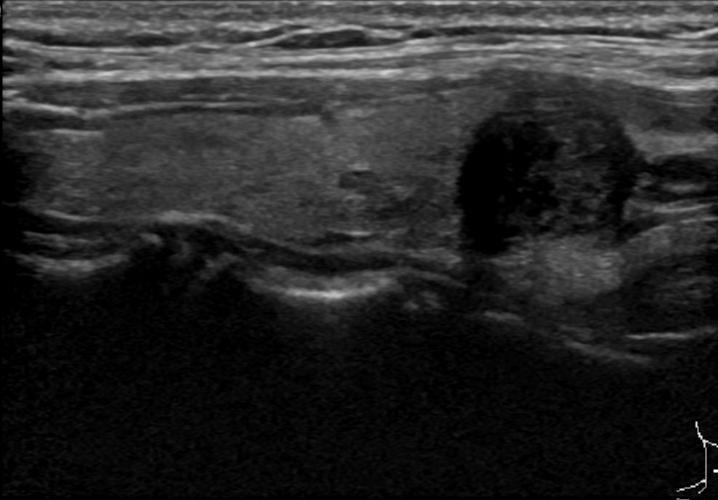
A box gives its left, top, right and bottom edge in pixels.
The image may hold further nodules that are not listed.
Still image from a thyroid ultrasound examination.
The nodule is at [447, 75, 654, 264]. Malignant on biopsy.